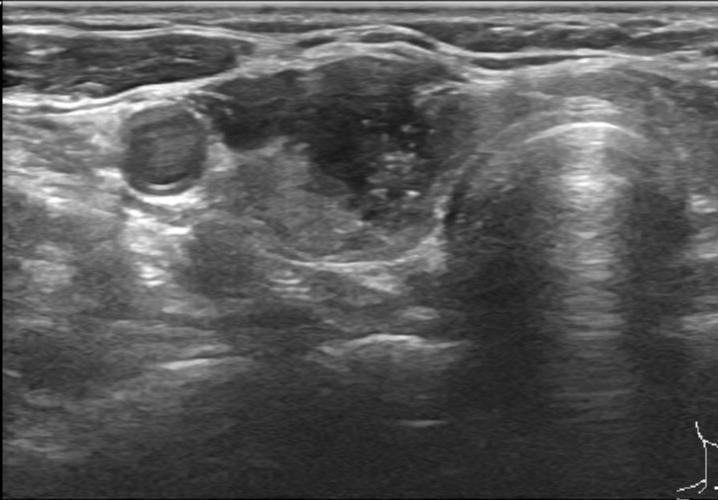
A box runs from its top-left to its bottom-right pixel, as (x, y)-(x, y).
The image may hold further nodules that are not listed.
B-mode thyroid ultrasound.
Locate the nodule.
The nodule is at (299, 51)-(442, 233).
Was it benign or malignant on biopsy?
It was malignant on biopsy.